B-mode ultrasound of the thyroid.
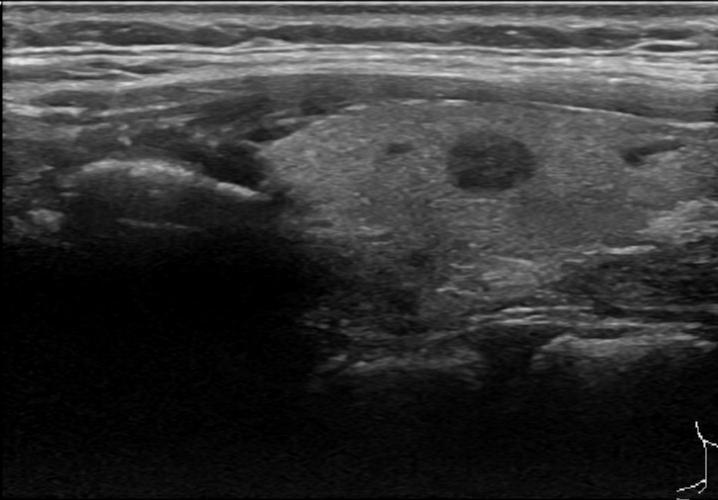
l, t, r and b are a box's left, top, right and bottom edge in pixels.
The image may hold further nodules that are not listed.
Thyroid nodule at (l=438, t=118, r=543, b=202). It spans about a sixth of the image width. Biopsy result: malignant.